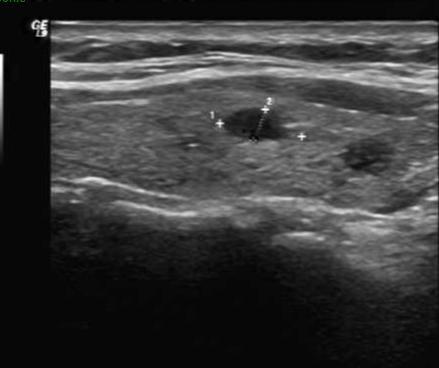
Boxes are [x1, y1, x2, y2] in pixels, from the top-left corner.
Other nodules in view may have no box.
Neck ultrasound showing the thyroid, grey scale.
biopsy: benign
nodule box: [219, 103, 293, 148]